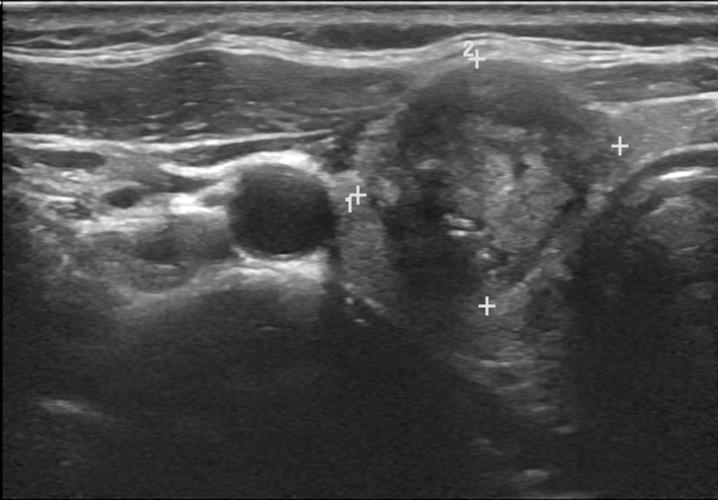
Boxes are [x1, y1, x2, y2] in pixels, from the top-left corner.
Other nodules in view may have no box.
Ultrasound of the thyroid gland, two-dimensional grey-scale view.
{"nodules": [{"box": [360, 63, 610, 302]}], "biopsy": "malignant"}